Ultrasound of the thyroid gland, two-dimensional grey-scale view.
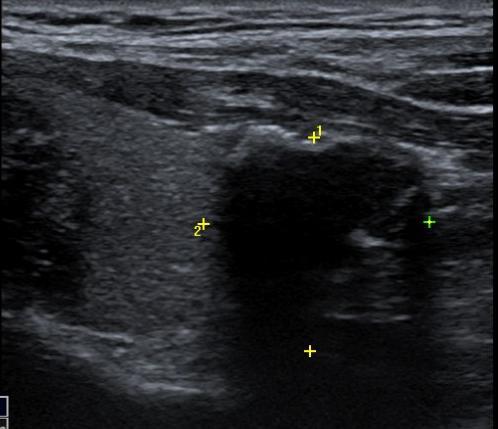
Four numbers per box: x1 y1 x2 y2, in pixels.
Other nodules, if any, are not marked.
Ultrasound: A nodule lies at (209 137 424 344). It spans about two fifths of the image width.
Biopsy: Malignant nodule.